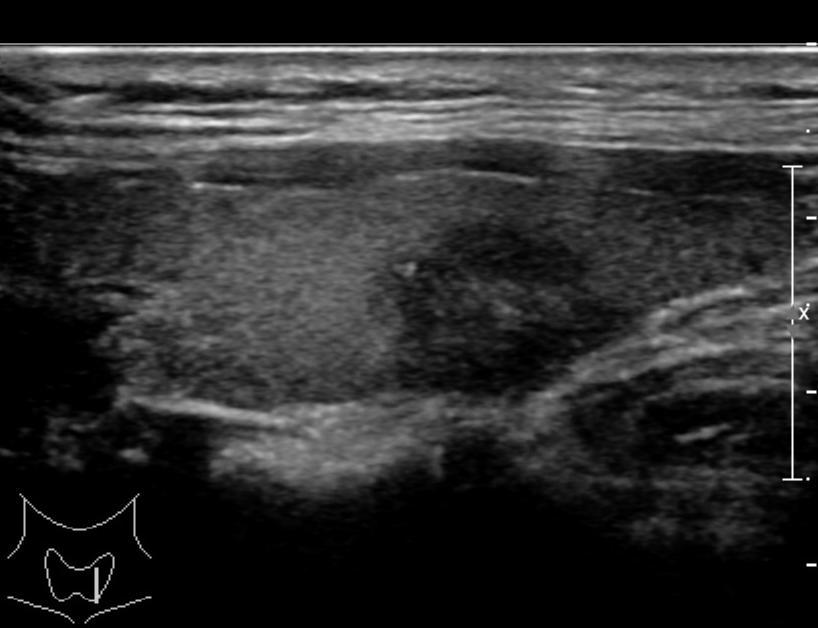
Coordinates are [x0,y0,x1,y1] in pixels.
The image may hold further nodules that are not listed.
B-mode thyroid ultrasound.
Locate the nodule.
At [361,208,642,407].
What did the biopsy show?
Biopsy showed a malignant nodule.